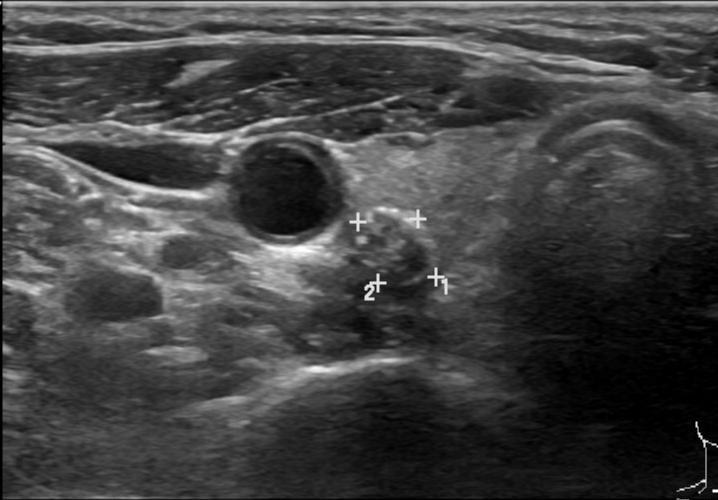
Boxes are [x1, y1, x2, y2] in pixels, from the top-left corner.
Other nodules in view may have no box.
Still image from a thyroid ultrasound examination.
nodule box: [354, 206, 432, 291]
biopsy: malignant